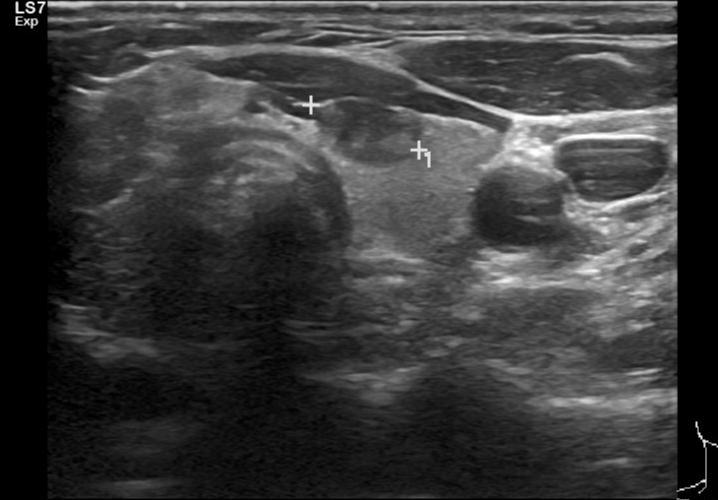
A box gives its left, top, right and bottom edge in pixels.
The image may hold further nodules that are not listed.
This is a B-mode ultrasound image of the thyroid gland.
{"nodules": [{"box": [313, 91, 416, 161]}], "biopsy": "benign"}